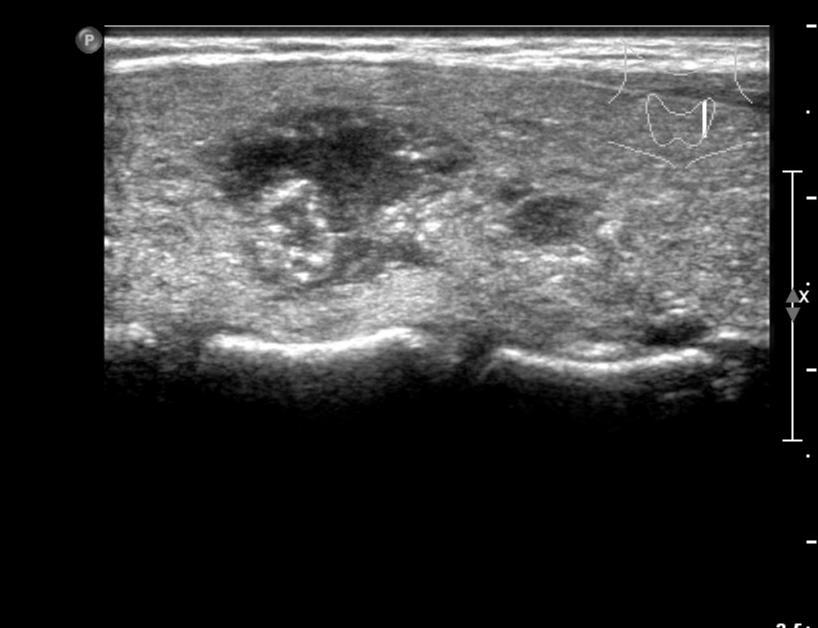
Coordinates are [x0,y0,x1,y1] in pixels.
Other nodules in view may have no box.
Still image from a thyroid ultrasound examination.
A thyroid nodule is seen at [178,81,475,294]. It spans about a third of the image width. The biopsy-confirmed diagnosis is malignant.